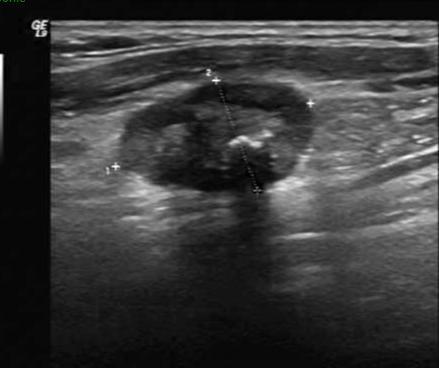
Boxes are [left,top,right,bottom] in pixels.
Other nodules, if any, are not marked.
B-mode thyroid ultrasound.
FINDINGS
There is a thyroid nodule at [113,85,320,203].
BIOPSY
Malignant.